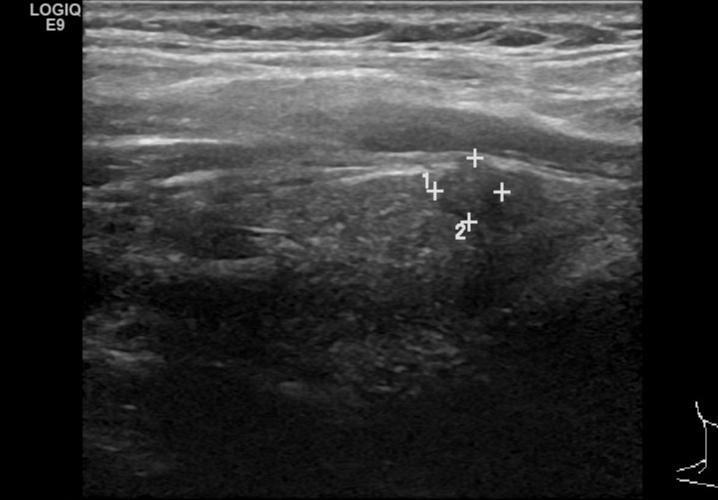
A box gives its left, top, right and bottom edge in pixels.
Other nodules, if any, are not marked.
B-mode ultrasound of the thyroid.
FINDINGS
There is a thyroid nodule at [436, 160, 506, 216].
BIOPSY
Malignant.